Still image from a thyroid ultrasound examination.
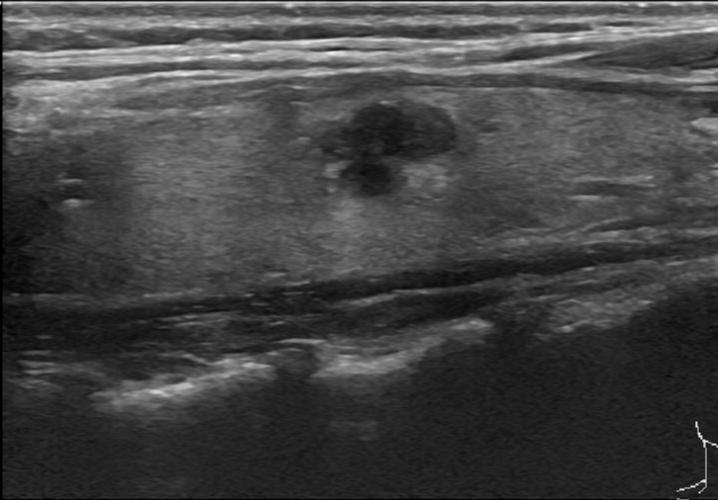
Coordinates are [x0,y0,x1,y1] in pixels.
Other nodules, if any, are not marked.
{"nodules": [{"box": [309,93,463,206]}], "biopsy": "malignant"}